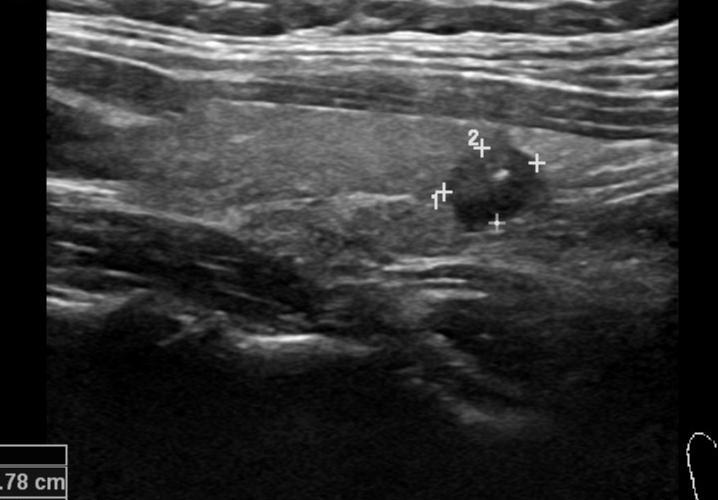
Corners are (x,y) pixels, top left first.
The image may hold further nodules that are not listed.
B-mode thyroid ultrasound.
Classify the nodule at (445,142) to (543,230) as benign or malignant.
Malignant on biopsy.